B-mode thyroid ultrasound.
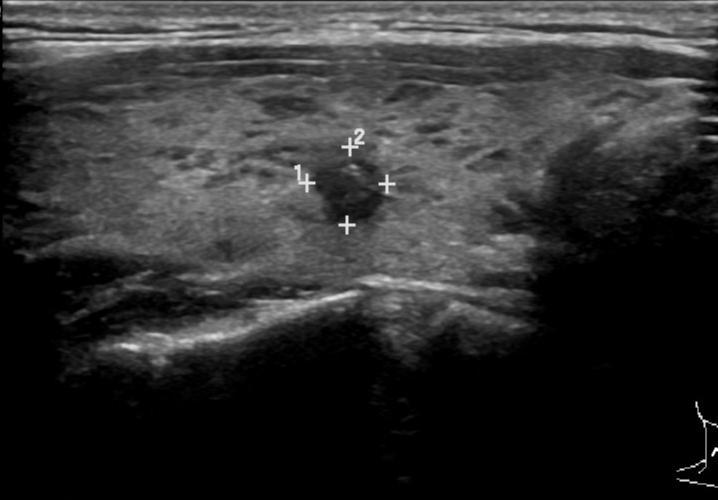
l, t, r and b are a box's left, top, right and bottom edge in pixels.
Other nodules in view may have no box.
The nodule is at (l=311, t=150, r=383, b=226). It was malignant on biopsy.